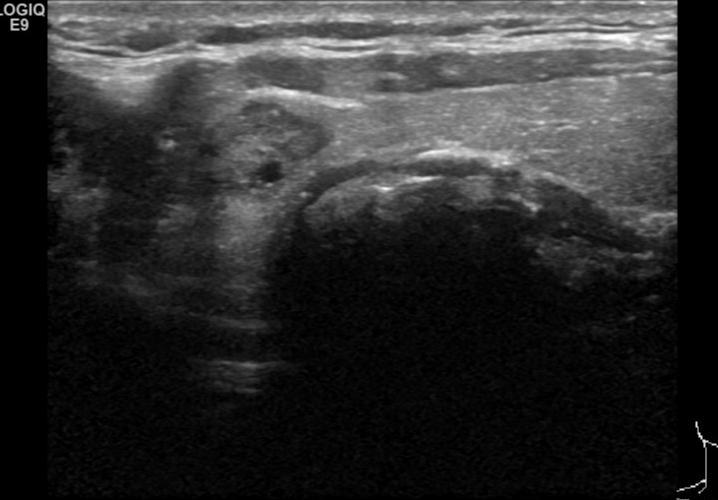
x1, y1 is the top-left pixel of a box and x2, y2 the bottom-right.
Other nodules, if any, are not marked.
Ultrasound of the thyroid gland, two-dimensional grey-scale view.
Thyroid nodule at (x1=194 y1=94 x2=342 y2=199). Biopsy showed it to be benign.